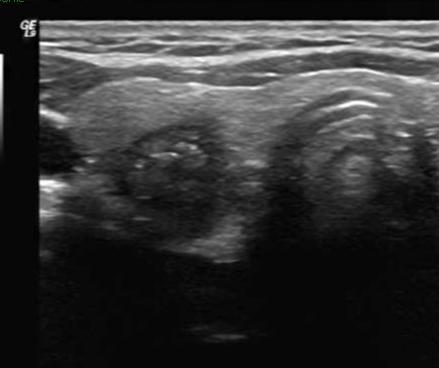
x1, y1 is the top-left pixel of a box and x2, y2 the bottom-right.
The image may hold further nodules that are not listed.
B-mode thyroid ultrasound.
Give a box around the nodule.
At (x1=103 y1=112 x2=221 y2=206).
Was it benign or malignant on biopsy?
Malignant on biopsy.